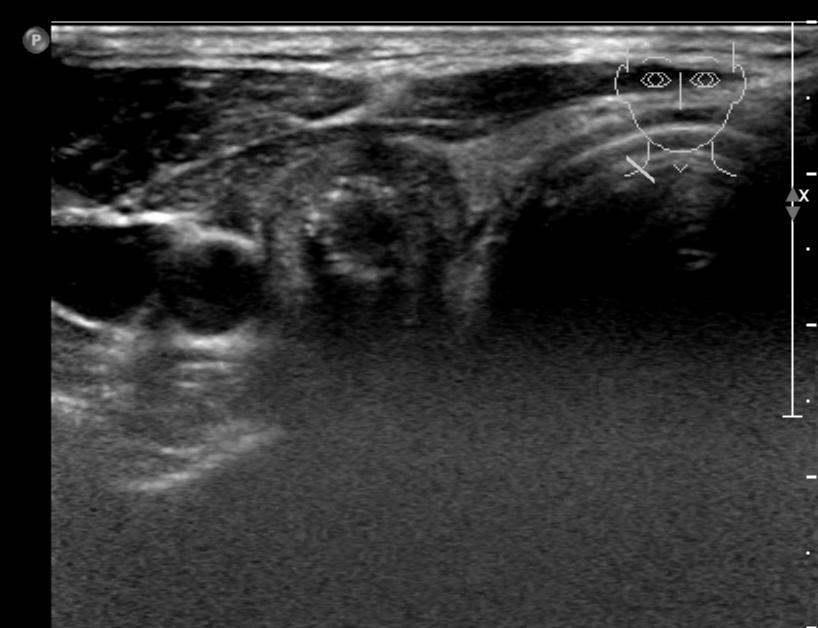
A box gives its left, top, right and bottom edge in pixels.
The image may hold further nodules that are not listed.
Thyroid sonogram, B-mode.
The nodule is at [256, 133, 474, 355]. Its width is about a quarter of the image's. Biopsy result: malignant.